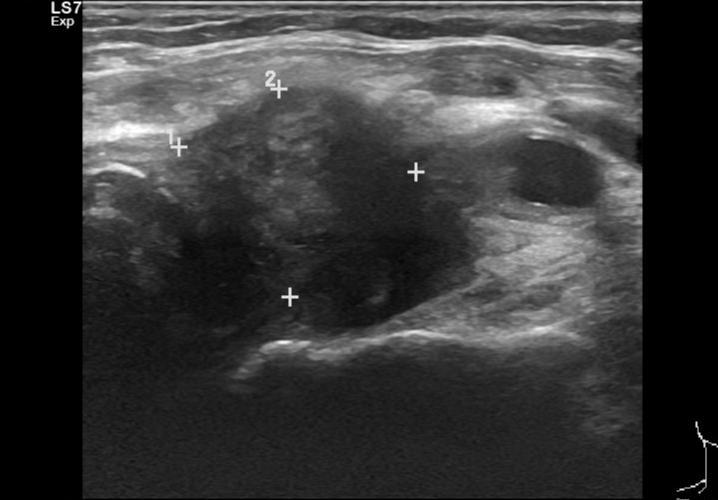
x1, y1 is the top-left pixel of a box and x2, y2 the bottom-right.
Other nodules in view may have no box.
Grey-scale thyroid ultrasound image.
Location: (x1=188 y1=94 x2=412 y2=294)
Pathology: malignant